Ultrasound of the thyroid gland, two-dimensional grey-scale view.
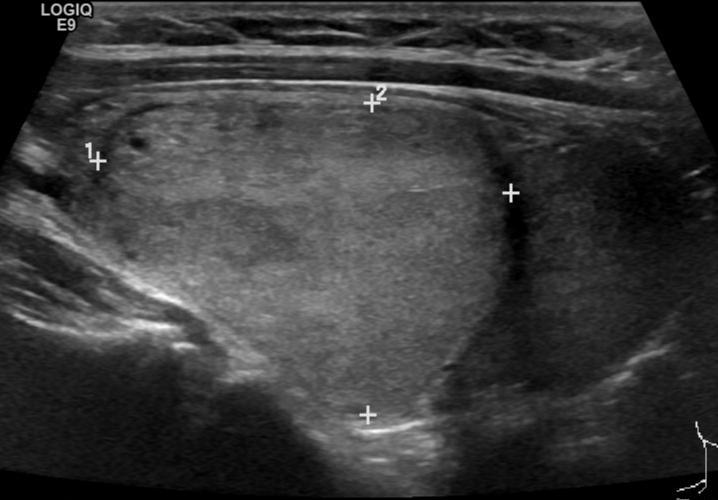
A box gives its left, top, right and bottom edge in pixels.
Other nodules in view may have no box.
Nodule: [95, 90, 509, 417]
Biopsy result: benign